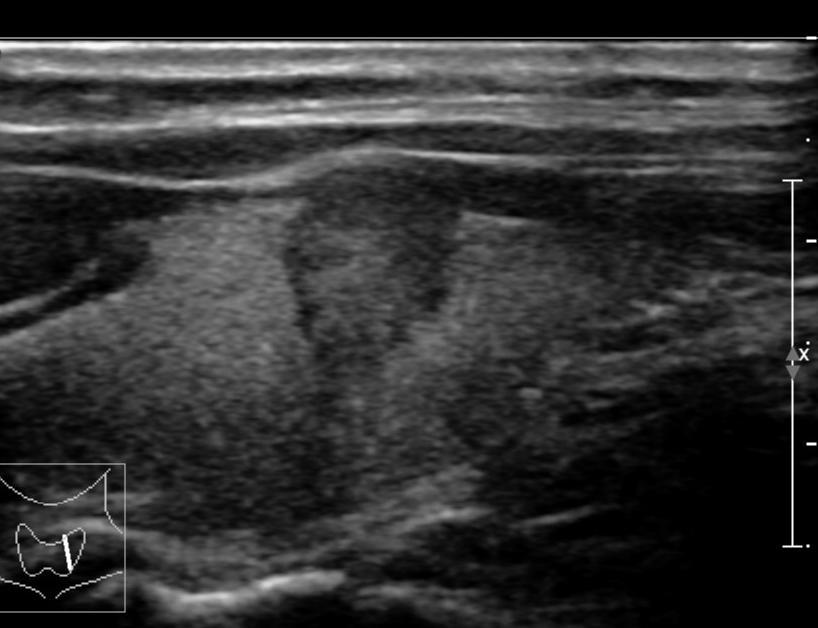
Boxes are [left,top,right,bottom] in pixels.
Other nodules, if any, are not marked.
Neck ultrasound showing the thyroid, grey scale.
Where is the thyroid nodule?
At [284,180,463,364].
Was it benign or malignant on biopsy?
Malignant.